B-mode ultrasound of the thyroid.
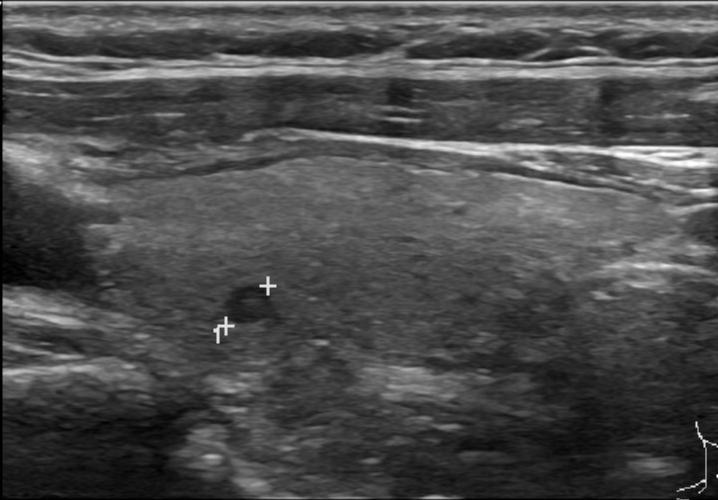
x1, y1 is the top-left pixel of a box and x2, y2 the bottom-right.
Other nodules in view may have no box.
nodule box: (x1=219 y1=282 x2=271 y2=329)
biopsy: benign